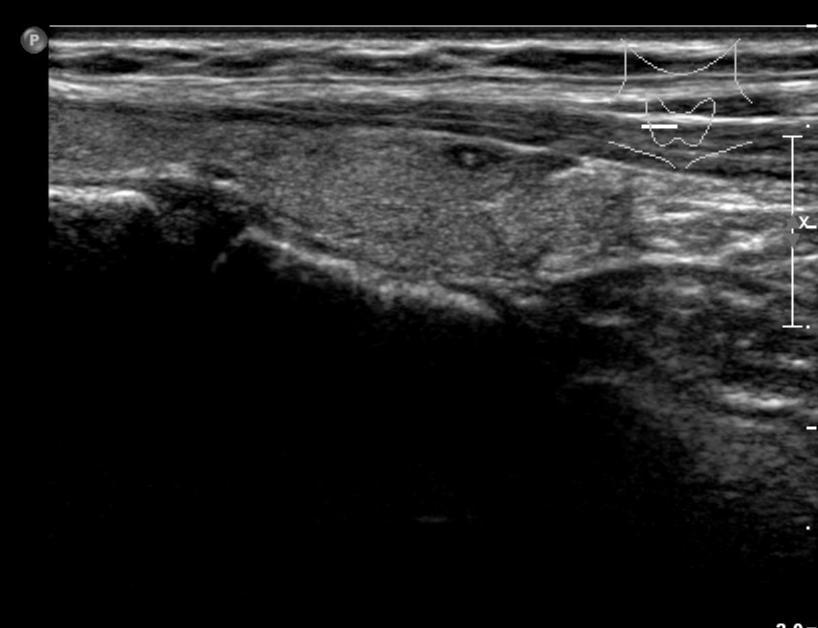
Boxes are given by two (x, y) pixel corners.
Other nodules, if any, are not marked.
Grey-scale thyroid ultrasound image.
Thyroid nodule at (435, 133)-(500, 177). It was benign on biopsy.